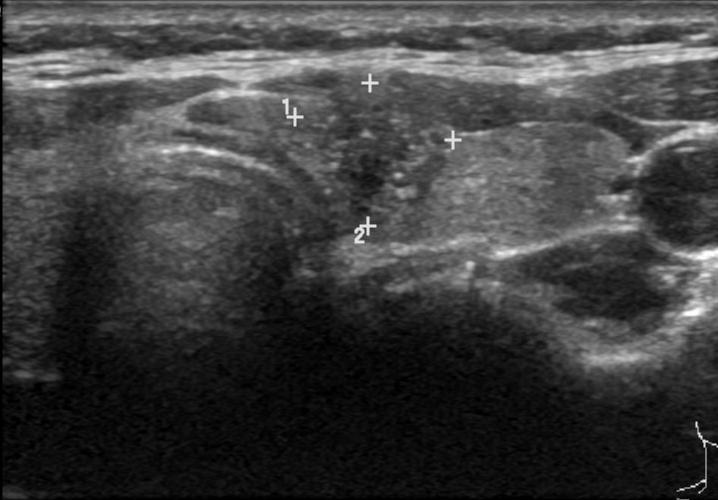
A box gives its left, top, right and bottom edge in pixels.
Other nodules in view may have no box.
This is a B-mode ultrasound image of the thyroid gland.
{"nodules": [{"box": [295, 82, 446, 216]}], "biopsy": "malignant"}